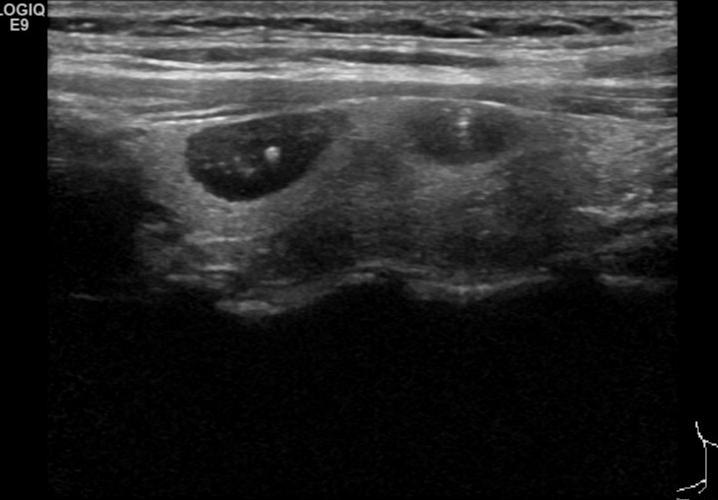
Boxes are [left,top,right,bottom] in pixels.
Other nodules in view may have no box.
Still image from a thyroid ultrasound examination.
{"nodules": [{"box": [176,109,356,213]}], "biopsy": "benign"}